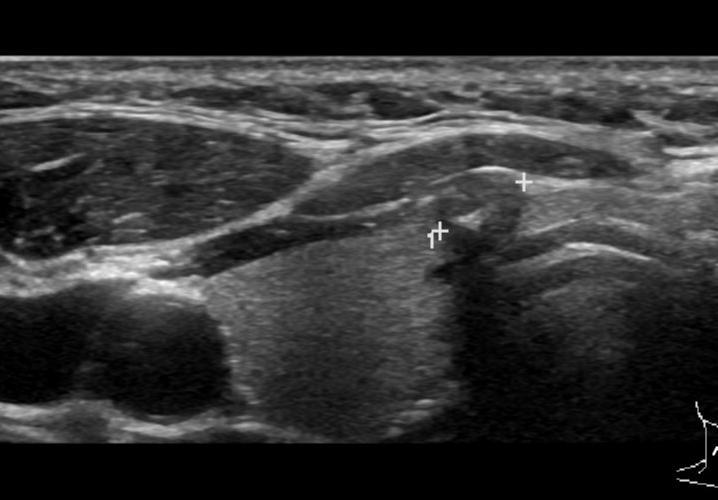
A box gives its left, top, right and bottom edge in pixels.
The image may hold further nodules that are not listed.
This is a B-mode ultrasound image of the thyroid gland.
{"nodules": [{"box": [441, 171, 523, 250]}], "biopsy": "malignant"}